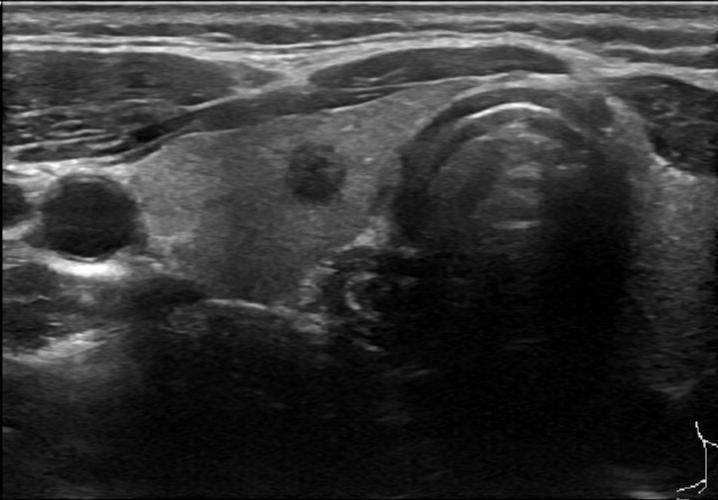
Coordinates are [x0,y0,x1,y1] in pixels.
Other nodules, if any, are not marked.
Neck ultrasound showing the thyroid, grey scale.
Biopsy-proven malignant nodule at [275,133,357,212].